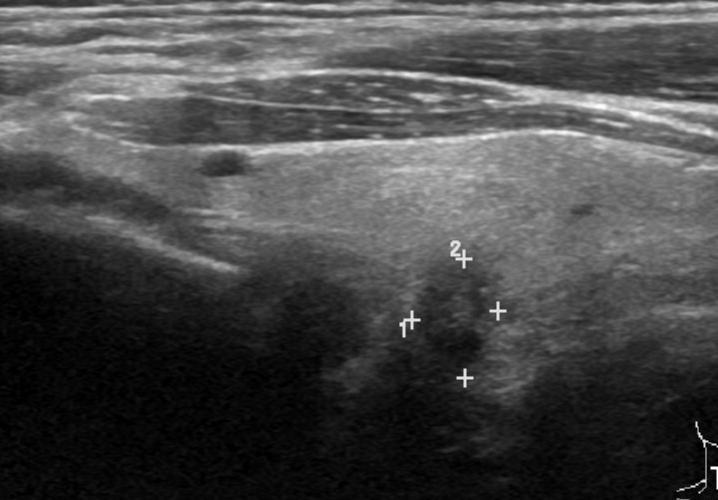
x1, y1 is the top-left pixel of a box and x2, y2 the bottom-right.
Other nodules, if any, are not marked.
Neck ultrasound showing the thyroid, grey scale.
Thyroid nodule at (x1=413 y1=251 x2=492 y2=367). Biopsy showed it to be malignant.